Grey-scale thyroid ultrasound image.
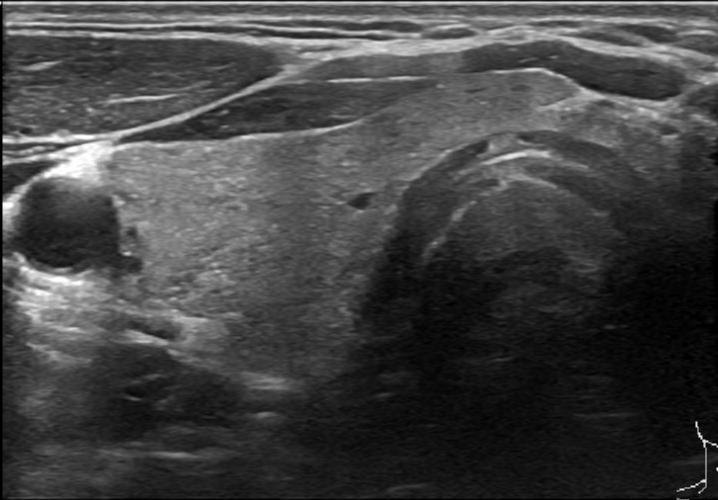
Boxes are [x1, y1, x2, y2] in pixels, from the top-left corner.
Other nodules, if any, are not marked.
A benign thyroid nodule, confirmed by biopsy, at [345, 188, 382, 213]. Its width is under a tenth of the image's.